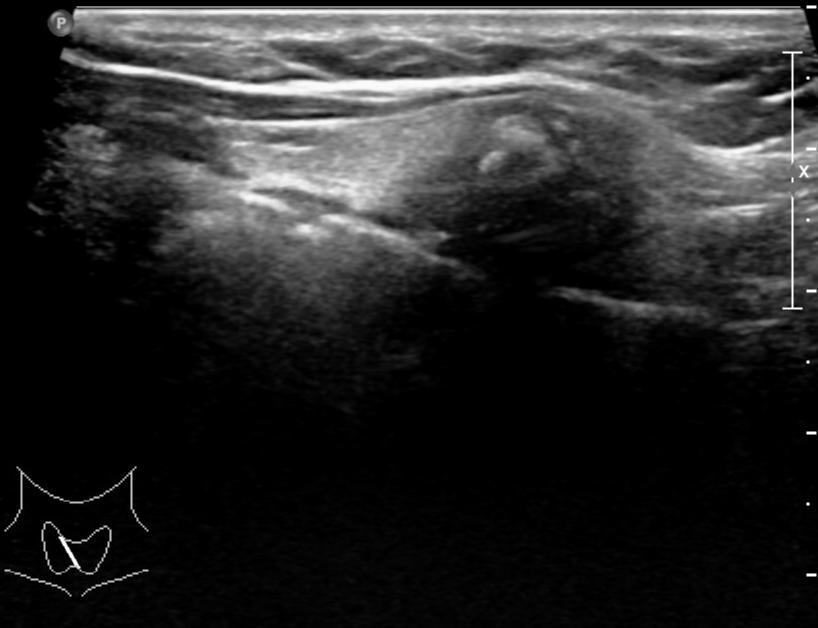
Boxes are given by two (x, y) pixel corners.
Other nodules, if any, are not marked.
B-mode ultrasound of the thyroid.
Finding: A thyroid nodule occupies (451, 99)-(605, 200). Its width is about a fifth of the image's.
Outcome: Malignant nodule.